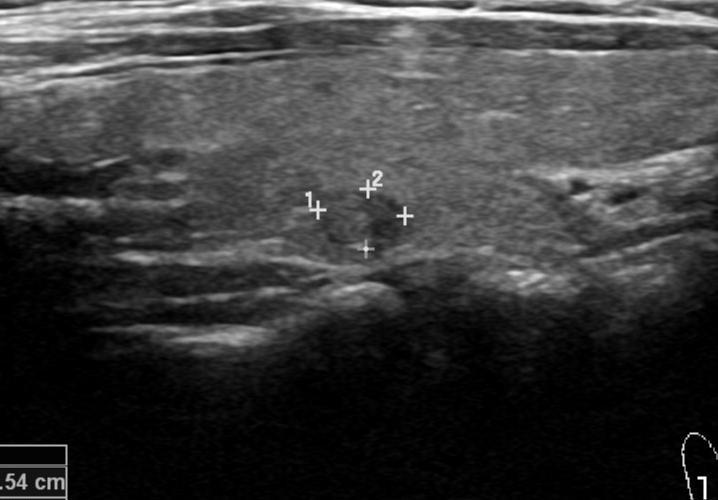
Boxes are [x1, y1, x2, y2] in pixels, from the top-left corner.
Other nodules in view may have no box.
This is a B-mode ultrasound image of the thyroid gland.
Pathology: benign
Location: [313, 191, 402, 250]